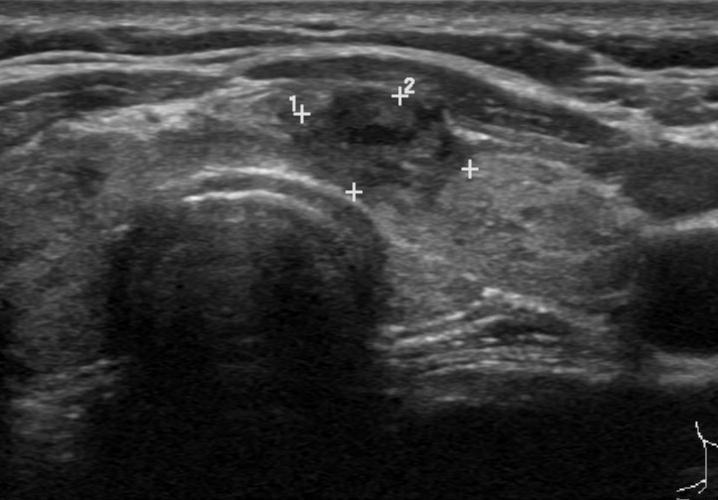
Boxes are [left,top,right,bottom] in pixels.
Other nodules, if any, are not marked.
B-mode thyroid ultrasound.
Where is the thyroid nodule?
The nodule is at [294,78,467,197].
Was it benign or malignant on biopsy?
It was malignant on biopsy.